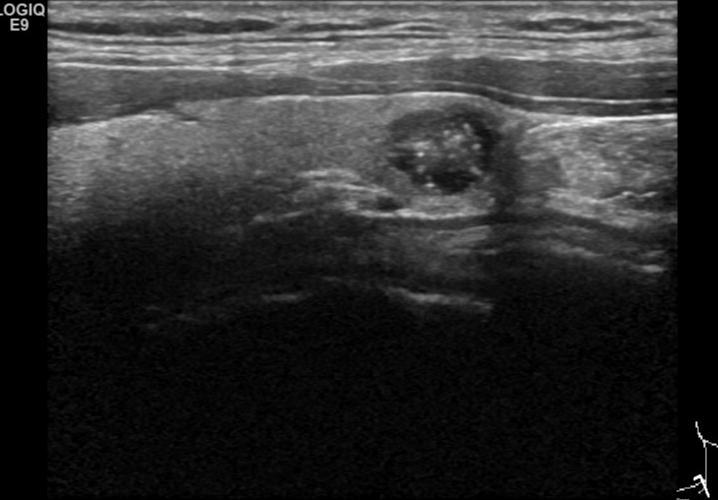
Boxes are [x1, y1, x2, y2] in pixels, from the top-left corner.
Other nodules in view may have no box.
This is a B-mode ultrasound image of the thyroid gland.
nodule box: [370, 103, 509, 196]
biopsy: malignant